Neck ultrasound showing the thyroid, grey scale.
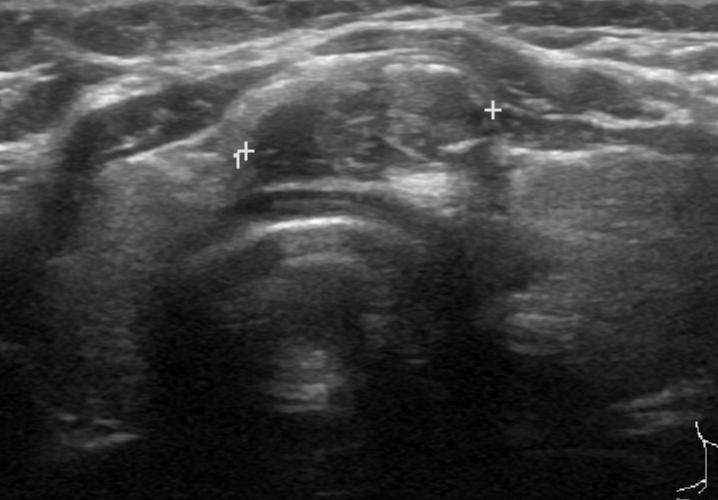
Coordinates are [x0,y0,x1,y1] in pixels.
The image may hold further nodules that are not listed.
{"nodules": [{"box": [252,66,490,192]}], "biopsy": "malignant"}